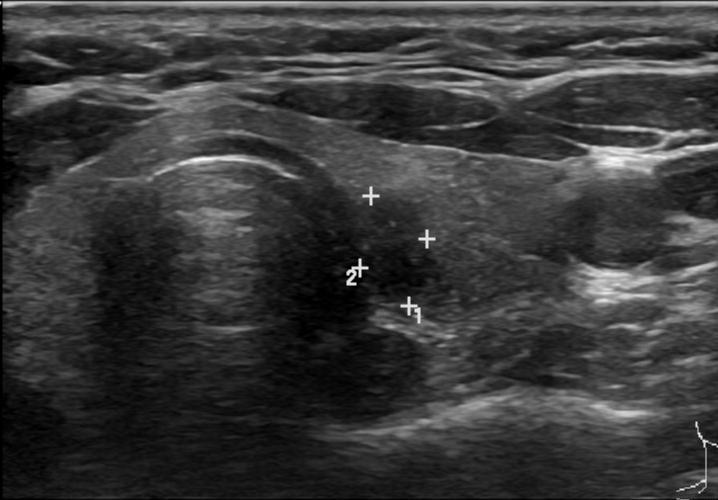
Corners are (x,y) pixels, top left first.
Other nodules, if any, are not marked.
Neck ultrasound showing the thyroid, grey scale.
Finding: Thyroid nodule at (356,184) to (434,319).
Outcome: Malignant.